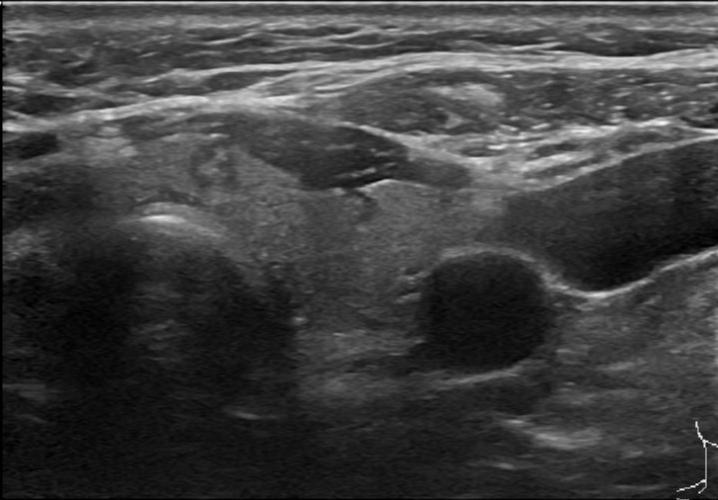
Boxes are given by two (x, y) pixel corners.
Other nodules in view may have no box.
Neck ultrasound showing the thyroid, grey scale.
A nodule lies at (184, 127)-(244, 192). It was benign on biopsy.